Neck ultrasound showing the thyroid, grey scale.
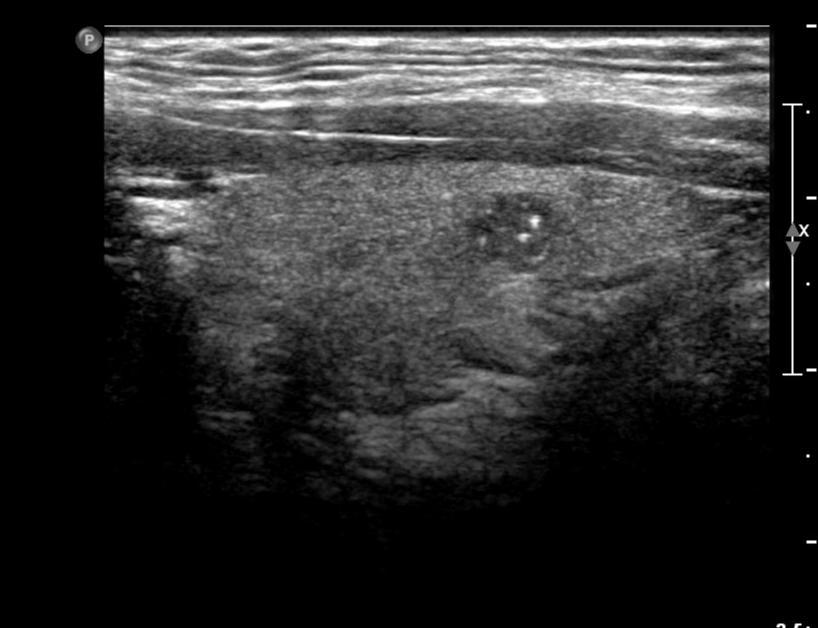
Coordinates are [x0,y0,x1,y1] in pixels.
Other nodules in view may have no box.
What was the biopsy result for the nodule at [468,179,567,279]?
It was malignant on biopsy.